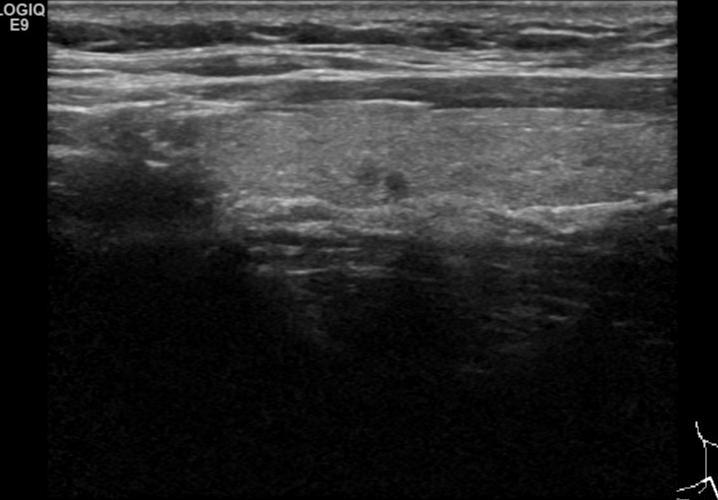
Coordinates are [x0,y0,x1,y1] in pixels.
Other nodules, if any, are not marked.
Neck ultrasound showing the thyroid, grey scale.
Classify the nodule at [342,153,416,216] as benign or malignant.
It was malignant on biopsy.